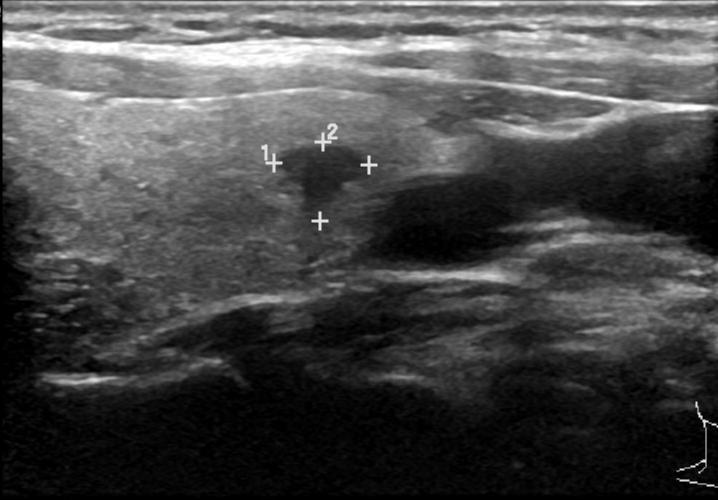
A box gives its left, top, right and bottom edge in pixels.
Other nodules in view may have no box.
Grey-scale thyroid ultrasound image.
At [279, 139, 361, 218] there is a thyroid nodule that proved malignant on biopsy.